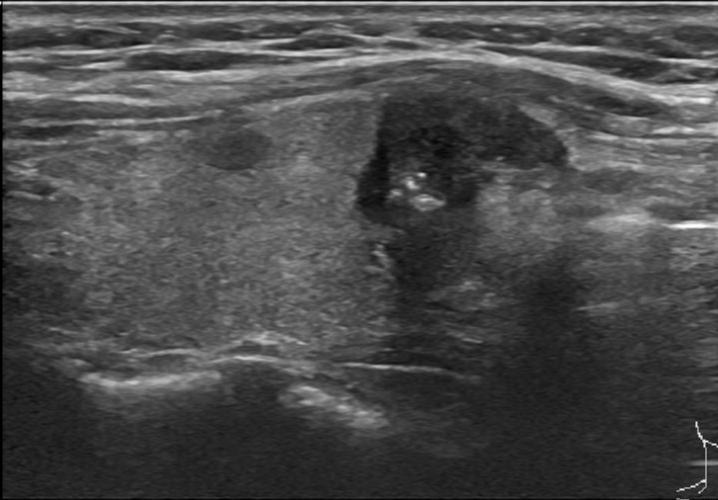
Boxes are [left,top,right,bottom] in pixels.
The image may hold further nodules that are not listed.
This is a B-mode ultrasound image of the thyroid gland.
biopsy: malignant
nodule box: [342,75,586,238]